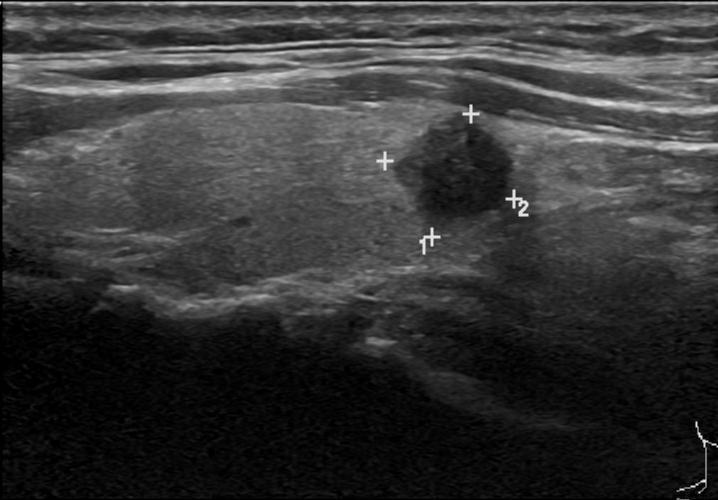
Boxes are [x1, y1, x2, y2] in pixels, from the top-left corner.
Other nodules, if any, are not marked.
Grey-scale thyroid ultrasound image.
At [389, 110, 513, 227] there is a thyroid nodule that proved malignant on biopsy.